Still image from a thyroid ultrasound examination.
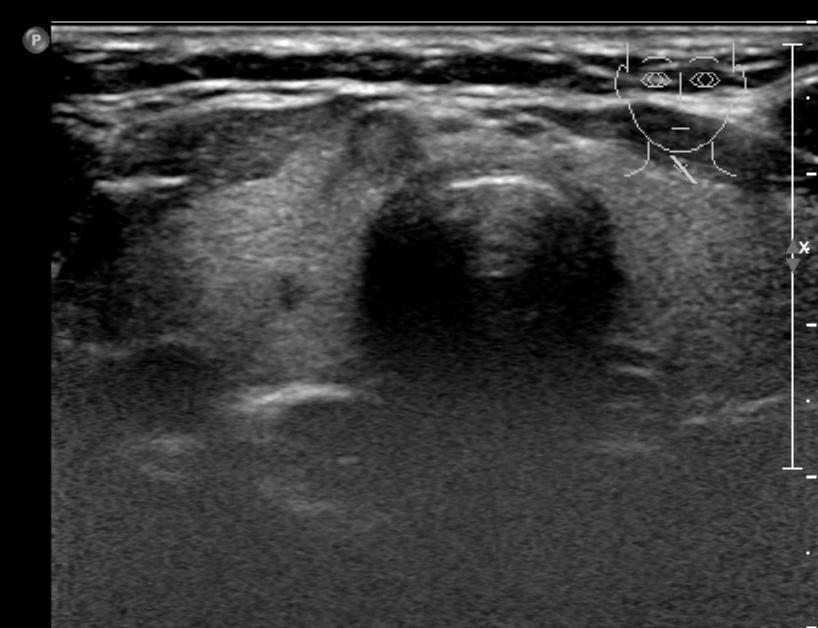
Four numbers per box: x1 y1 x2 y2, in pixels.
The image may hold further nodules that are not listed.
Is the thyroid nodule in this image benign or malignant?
Malignant.
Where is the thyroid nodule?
The nodule is at (341 99 428 204).